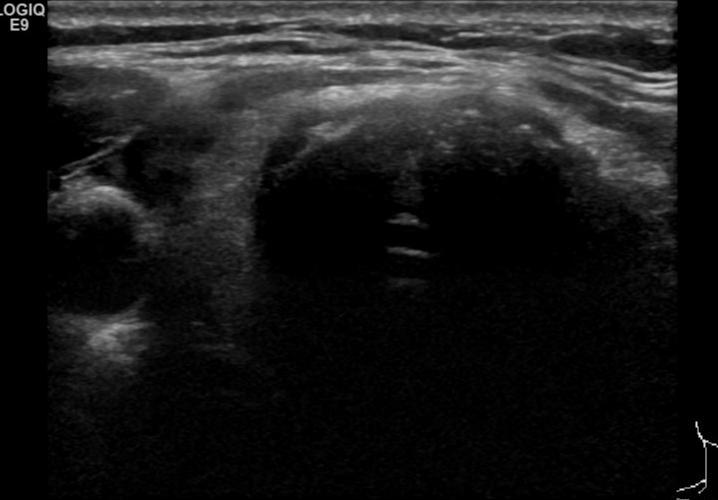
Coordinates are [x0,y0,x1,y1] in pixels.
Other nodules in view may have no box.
Ultrasound of the thyroid gland, two-dimensional grey-scale view.
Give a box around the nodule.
At [244,91,448,259].
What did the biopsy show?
It was malignant on biopsy.